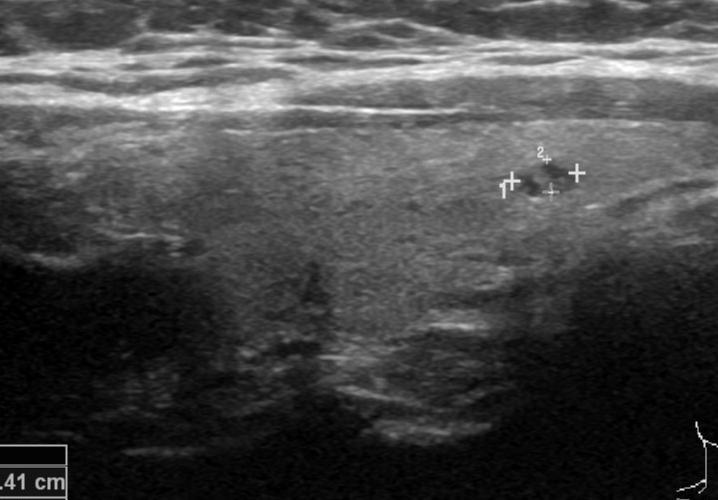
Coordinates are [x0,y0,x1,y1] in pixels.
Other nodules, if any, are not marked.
Ultrasound of the thyroid gland, two-dimensional grey-scale view.
A thyroid nodule occupies [514,158,571,200]. Benign on biopsy.